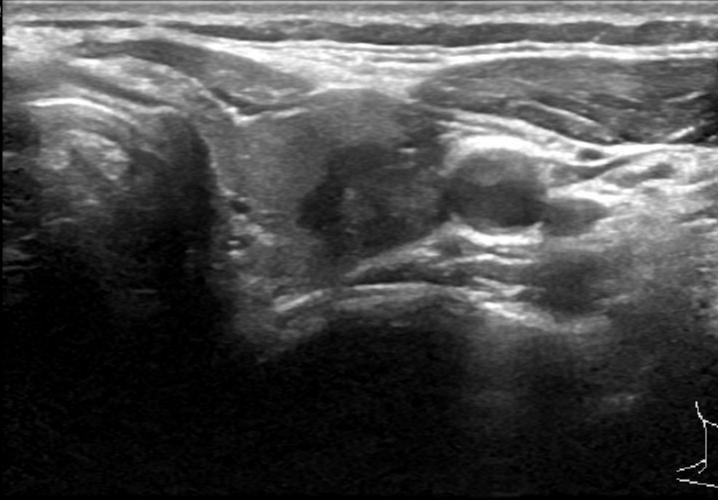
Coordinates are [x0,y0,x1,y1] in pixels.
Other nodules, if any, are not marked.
Grey-scale thyroid ultrasound image.
{"nodules": [{"box": [281,134,438,256]}], "biopsy": "malignant"}